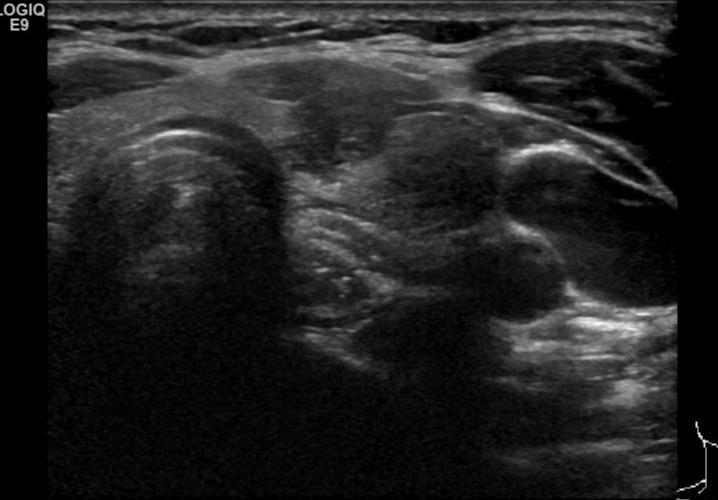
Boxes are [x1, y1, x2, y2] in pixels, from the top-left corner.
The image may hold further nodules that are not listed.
Ultrasound of the thyroid gland, two-dimensional grey-scale view.
A thyroid nodule is seen at [283, 89, 409, 184]. Malignant on biopsy.